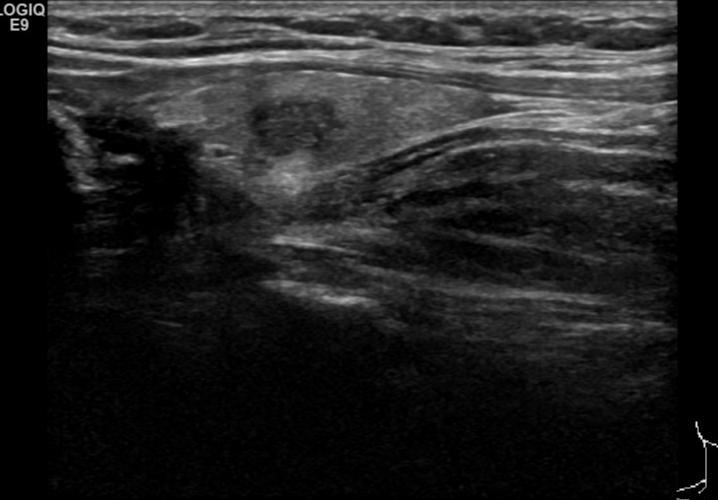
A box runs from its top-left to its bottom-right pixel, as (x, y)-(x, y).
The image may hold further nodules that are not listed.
This is a B-mode ultrasound image of the thyroid gland.
nodule box: (240, 90)-(346, 164)
biopsy: malignant